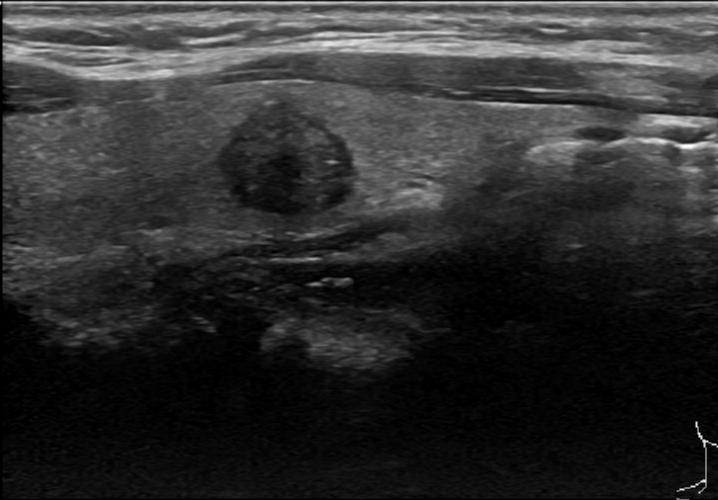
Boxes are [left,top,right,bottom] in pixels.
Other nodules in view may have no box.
Ultrasound of the thyroid gland, two-dimensional grey-scale view.
{"nodules": [{"box": [203,89,362,223]}], "biopsy": "malignant"}